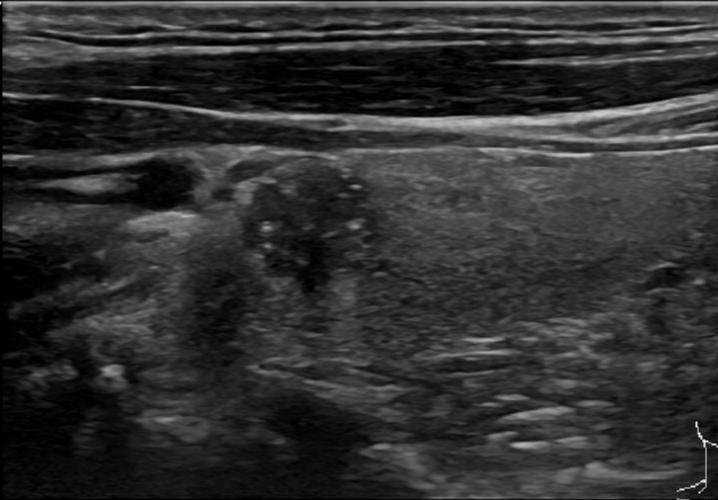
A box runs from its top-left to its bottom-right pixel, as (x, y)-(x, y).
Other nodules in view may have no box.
Neck ultrasound showing the thyroid, grey scale.
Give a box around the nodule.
The nodule is at (227, 151)-(388, 311).
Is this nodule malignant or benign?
Biopsy showed a malignant nodule.